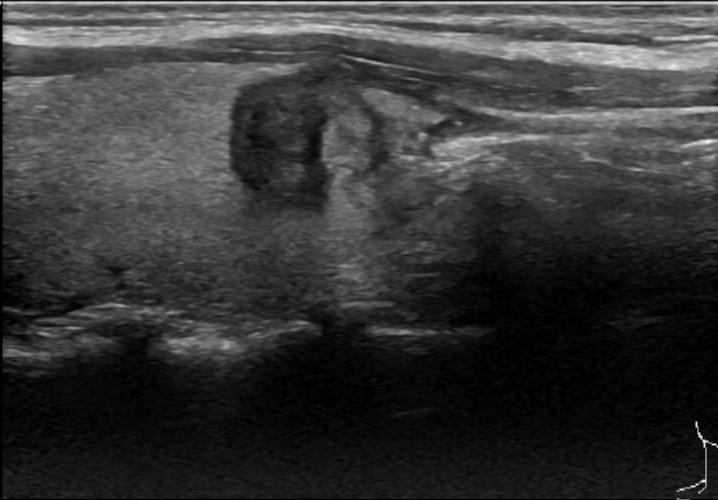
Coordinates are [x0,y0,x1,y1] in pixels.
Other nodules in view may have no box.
Ultrasound of the thyroid gland, two-dimensional grey-scale view.
There is a thyroid nodule at [208,57,406,222]. Its width is about a quarter of the image's. Biopsy showed it to be malignant.